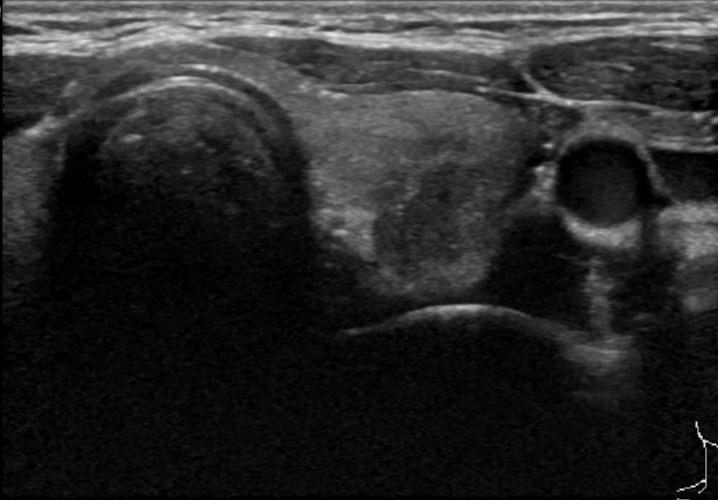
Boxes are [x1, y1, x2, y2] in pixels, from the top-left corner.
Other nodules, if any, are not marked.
This is a B-mode ultrasound image of the thyroid gland.
Ultrasound: There is a thyroid nodule at [365, 139, 498, 290].
Biopsy: Malignant.